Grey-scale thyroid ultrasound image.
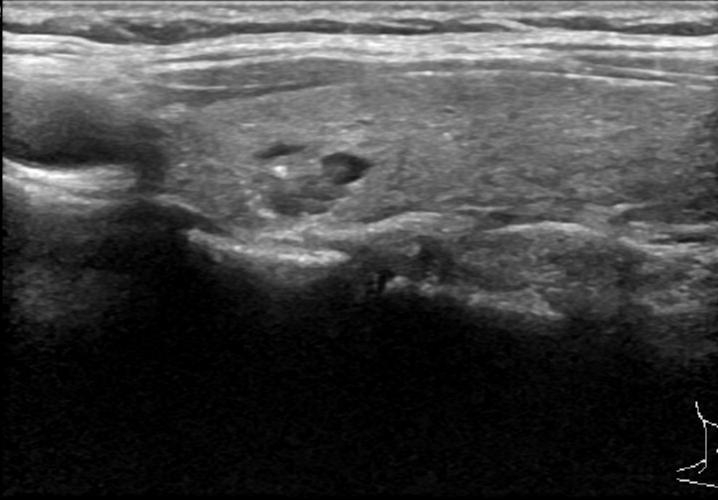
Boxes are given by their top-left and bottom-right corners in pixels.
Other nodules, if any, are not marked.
Malignant nodule (biopsy-confirmed): (238,139) to (378,229).